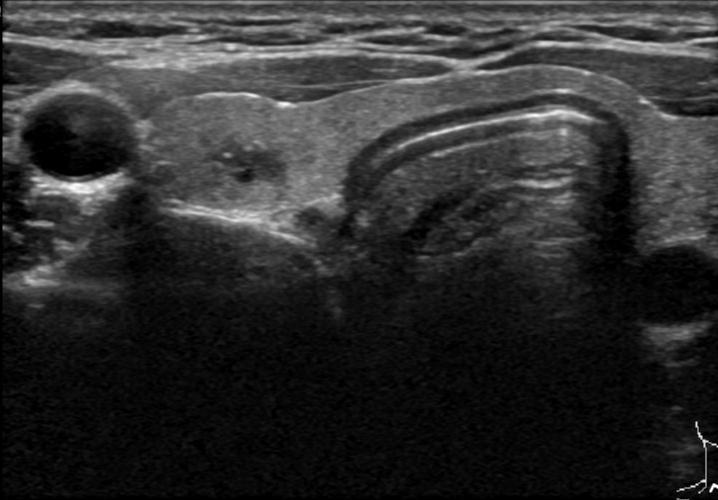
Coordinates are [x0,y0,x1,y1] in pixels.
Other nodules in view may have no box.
B-mode ultrasound of the thyroid.
Location: [203,135,284,195]
Pathology: malignant